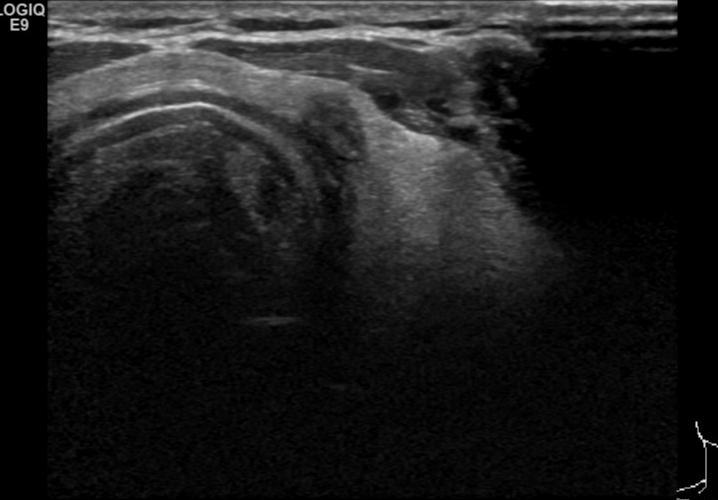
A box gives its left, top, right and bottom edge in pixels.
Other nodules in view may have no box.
Grey-scale thyroid ultrasound image.
Ultrasound: There is a thyroid nodule at [292, 82, 380, 179].
Biopsy: Malignant.